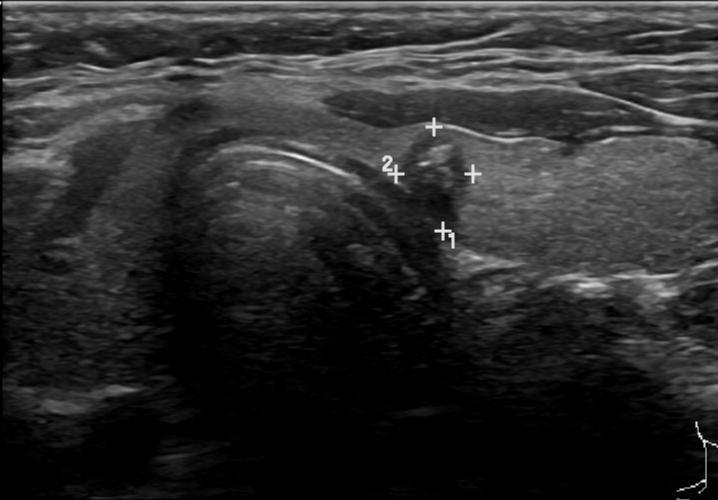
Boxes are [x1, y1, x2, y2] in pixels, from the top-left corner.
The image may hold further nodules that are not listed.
Neck ultrasound showing the thyroid, grey scale.
{"nodules": [{"box": [396, 123, 470, 214]}], "biopsy": "malignant"}